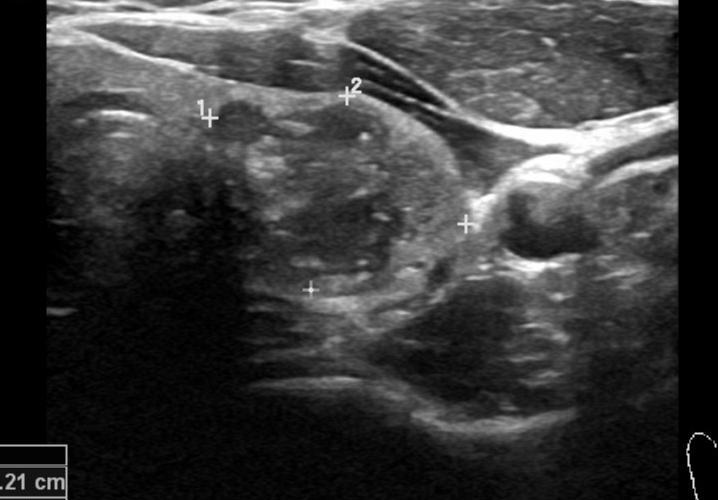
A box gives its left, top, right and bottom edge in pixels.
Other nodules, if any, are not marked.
This is a B-mode ultrasound image of the thyroid gland.
A thyroid nodule occupies [211, 88, 461, 276]. It spans about a third of the image width. It was malignant on biopsy.